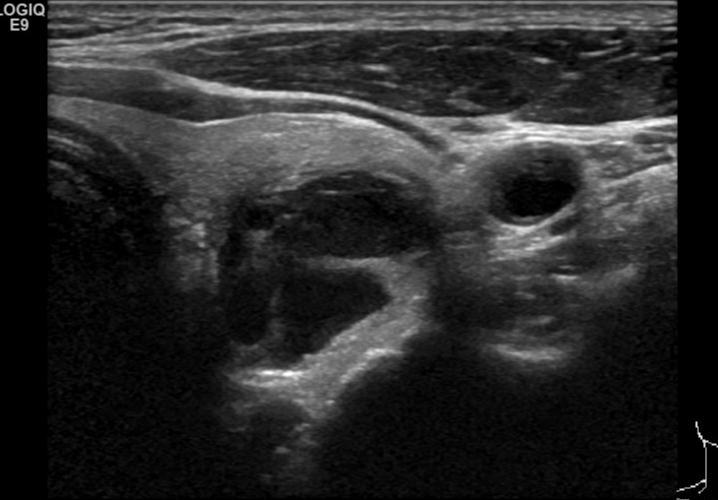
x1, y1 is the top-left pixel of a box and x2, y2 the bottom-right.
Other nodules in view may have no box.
Thyroid sonogram, B-mode.
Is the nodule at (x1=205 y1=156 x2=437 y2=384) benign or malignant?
Benign on biopsy.